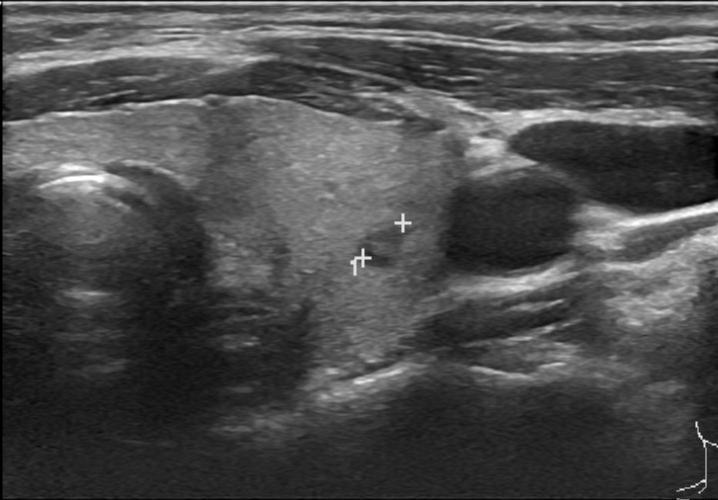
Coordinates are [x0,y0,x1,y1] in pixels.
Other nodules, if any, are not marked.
B-mode thyroid ultrasound.
The nodule is at [359,211,401,288]. Biopsy result: benign.